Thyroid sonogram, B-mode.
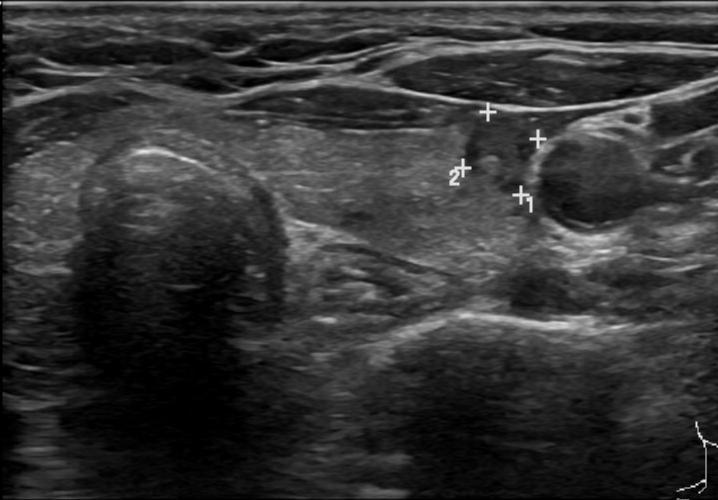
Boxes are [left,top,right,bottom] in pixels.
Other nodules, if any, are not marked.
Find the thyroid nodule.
[458,115,530,190]
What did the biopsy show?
Malignant.